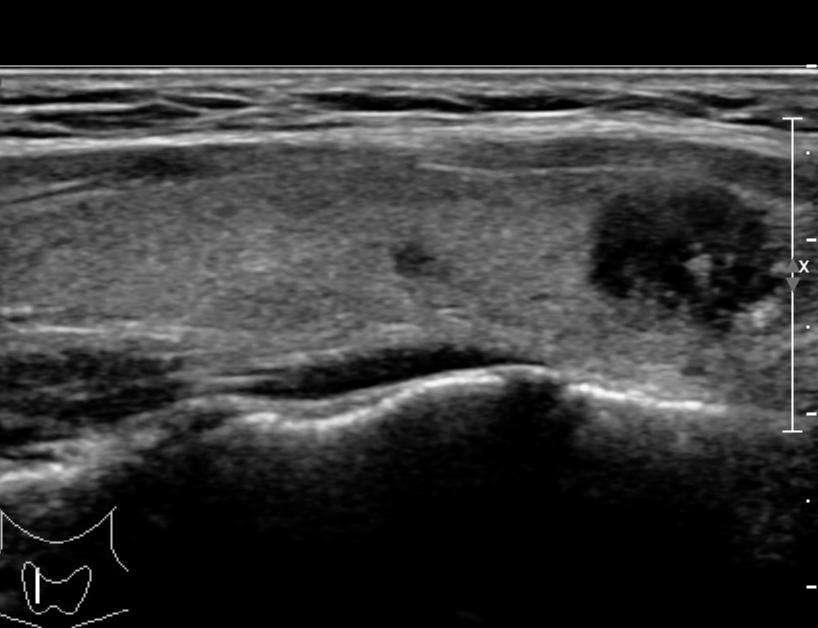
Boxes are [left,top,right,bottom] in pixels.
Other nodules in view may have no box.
Grey-scale thyroid ultrasound image.
{"nodules": [{"box": [571,176,791,352]}], "biopsy": "malignant"}